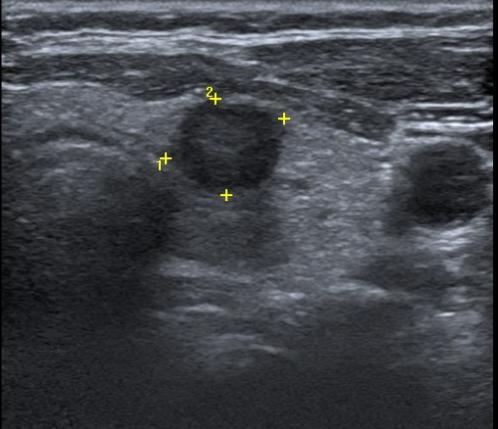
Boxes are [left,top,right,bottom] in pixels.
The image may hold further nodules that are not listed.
B-mode ultrasound of the thyroid.
Ultrasound: There is a thyroid nodule at [171,99,281,192].
Biopsy: Malignant nodule.